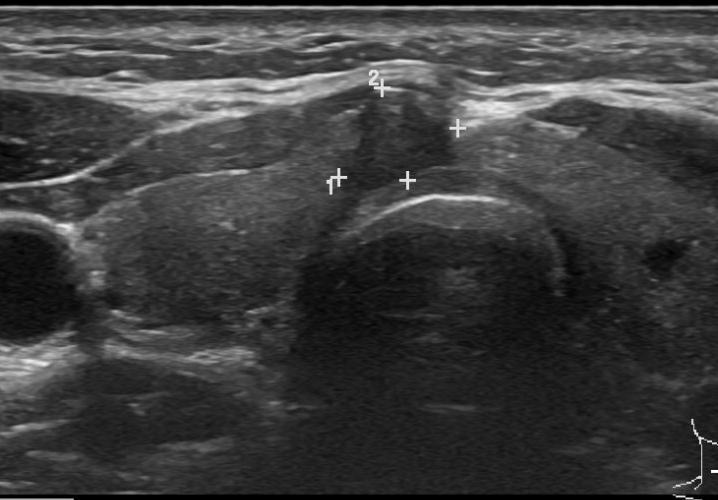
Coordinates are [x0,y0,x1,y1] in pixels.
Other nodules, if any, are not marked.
B-mode thyroid ultrasound.
Nodule: [322,85,460,191]
Biopsy result: malignant